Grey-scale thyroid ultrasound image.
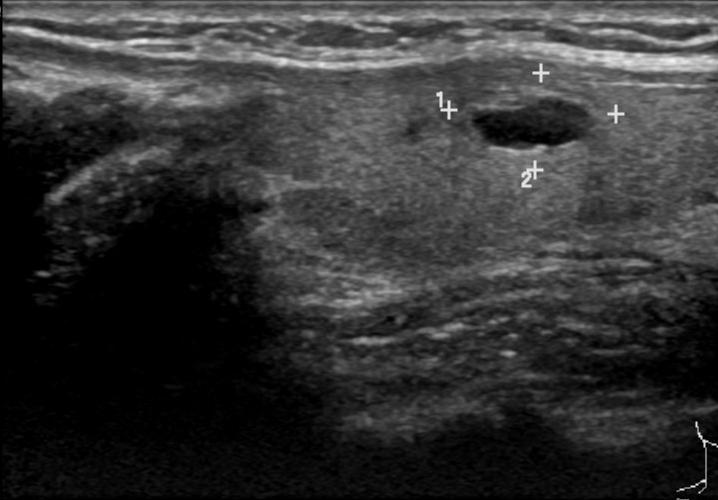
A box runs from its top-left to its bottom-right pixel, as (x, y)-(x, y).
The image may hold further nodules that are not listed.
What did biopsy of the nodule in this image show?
Biopsy showed a malignant nodule.
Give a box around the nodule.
(457, 79)-(599, 160)